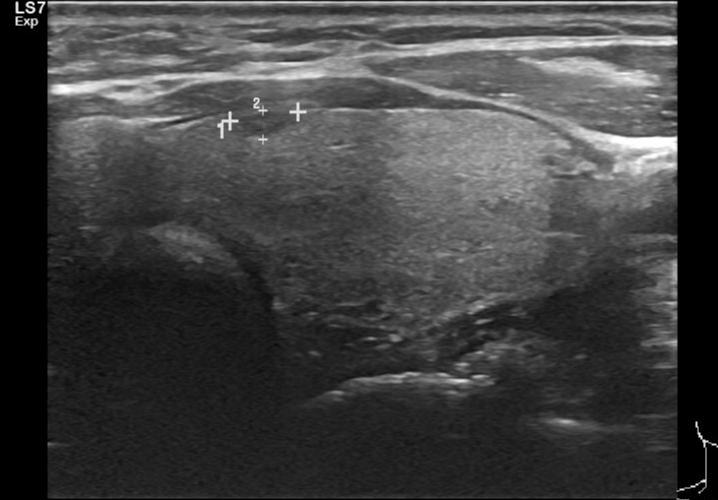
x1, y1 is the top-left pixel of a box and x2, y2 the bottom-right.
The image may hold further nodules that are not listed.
Grey-scale thyroid ultrasound image.
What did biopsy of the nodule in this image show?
Biopsy showed a benign nodule.
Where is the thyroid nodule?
At (x1=237 y1=109 x2=296 y2=135).